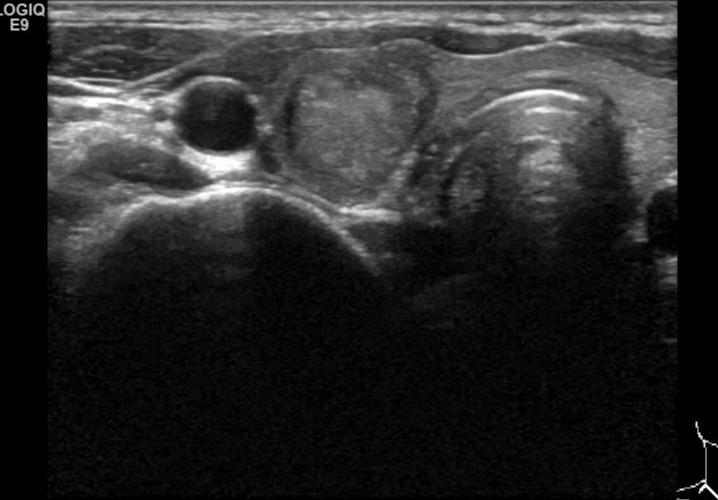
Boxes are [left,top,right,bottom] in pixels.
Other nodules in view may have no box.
B-mode thyroid ultrasound.
Thyroid nodule at [277,32,443,209]. Biopsy showed it to be malignant.